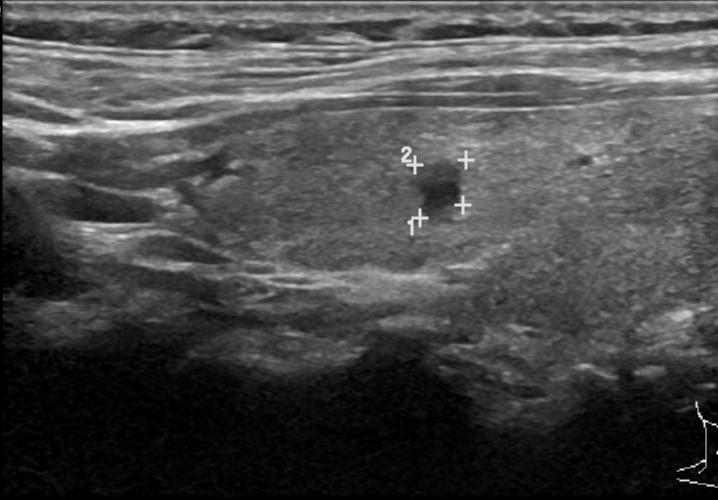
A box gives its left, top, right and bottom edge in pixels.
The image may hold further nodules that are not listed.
Grey-scale thyroid ultrasound image.
A thyroid nodule occupies [406, 158, 466, 222]. Malignant on biopsy.